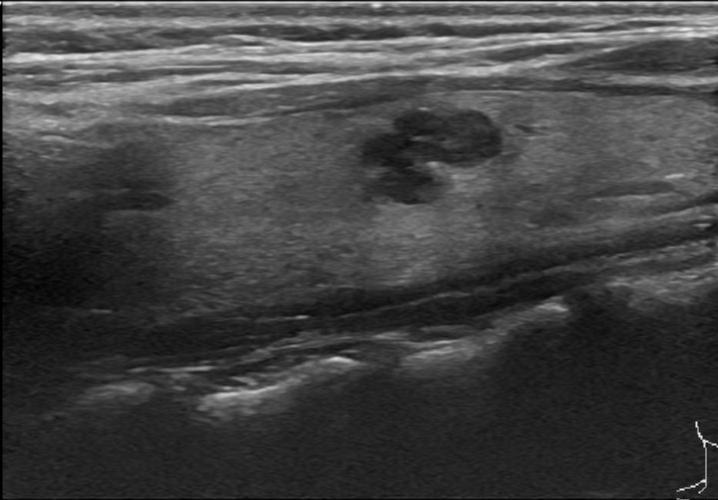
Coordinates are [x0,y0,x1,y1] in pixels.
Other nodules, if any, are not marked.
Neck ultrasound showing the thyroid, grey scale.
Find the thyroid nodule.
[343,92,517,211]
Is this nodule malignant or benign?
Biopsy showed a malignant nodule.